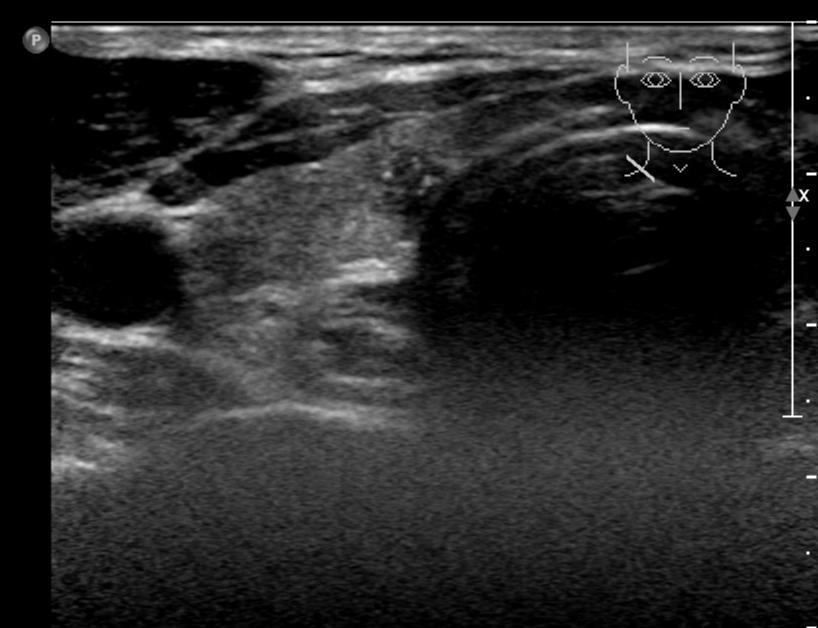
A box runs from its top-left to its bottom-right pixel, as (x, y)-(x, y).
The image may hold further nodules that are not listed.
B-mode ultrasound of the thyroid.
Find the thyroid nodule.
At (361, 136)-(455, 224).
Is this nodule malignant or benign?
Malignant on biopsy.